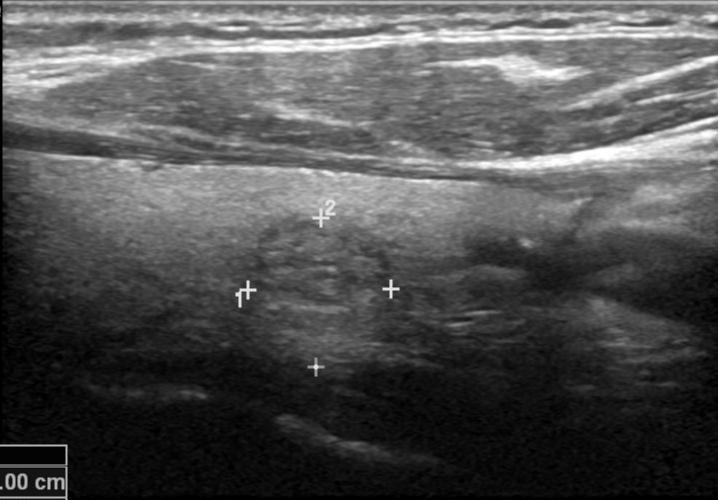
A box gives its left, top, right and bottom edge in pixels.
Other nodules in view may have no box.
Ultrasound of the thyroid gland, two-dimensional grey-scale view.
{"nodules": [{"box": [240, 210, 390, 355]}], "biopsy": "benign"}